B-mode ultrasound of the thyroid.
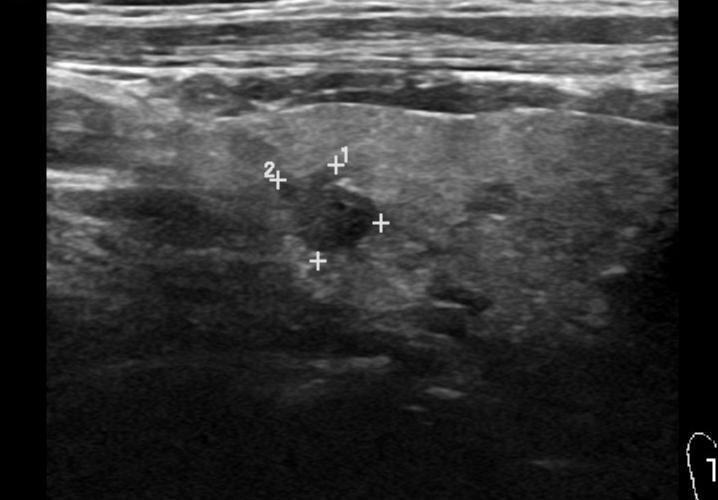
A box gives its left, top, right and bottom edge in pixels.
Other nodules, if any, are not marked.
The nodule is at [281, 166, 378, 255]. Biopsy showed it to be malignant.